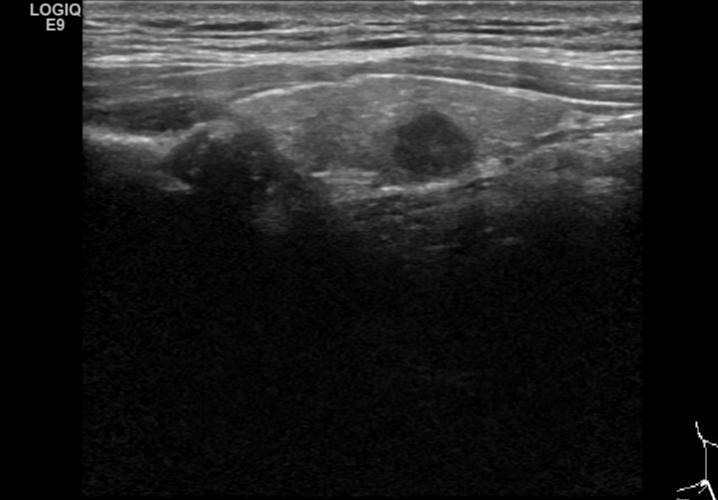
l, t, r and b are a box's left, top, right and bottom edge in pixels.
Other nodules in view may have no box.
Thyroid sonogram, B-mode.
Findings: There is a thyroid nodule at (l=384, t=102, r=484, b=186).
Pathology: Malignant.